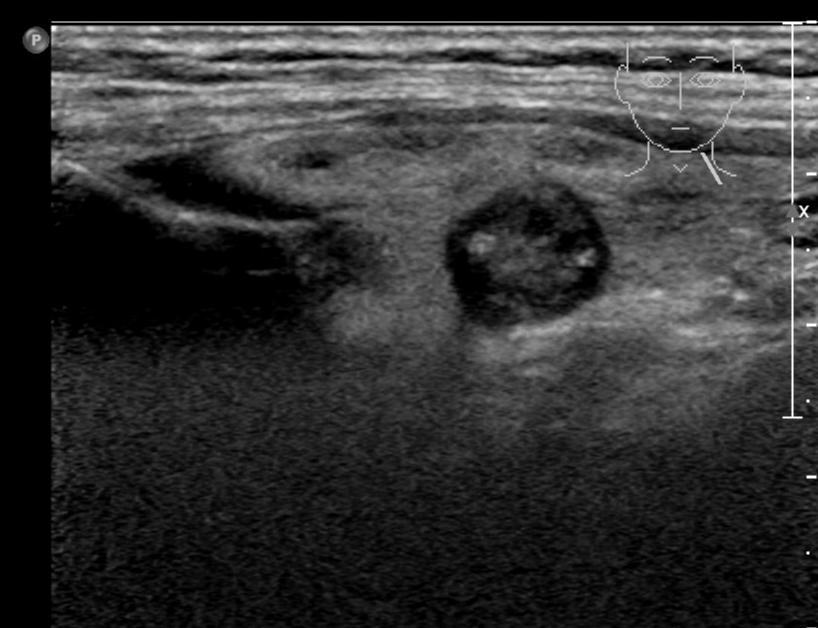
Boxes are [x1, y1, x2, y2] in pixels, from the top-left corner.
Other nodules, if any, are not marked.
Thyroid sonogram, B-mode.
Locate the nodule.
The nodule is at [442, 172, 618, 335].
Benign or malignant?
Malignant on biopsy.